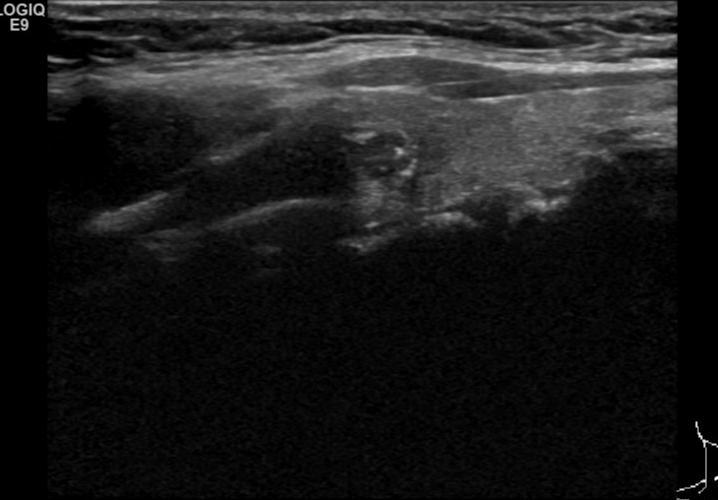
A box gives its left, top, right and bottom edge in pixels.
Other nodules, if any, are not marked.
This is a B-mode ultrasound image of the thyroid gland.
At [353, 113, 435, 196] there is a thyroid nodule that proved malignant on biopsy.